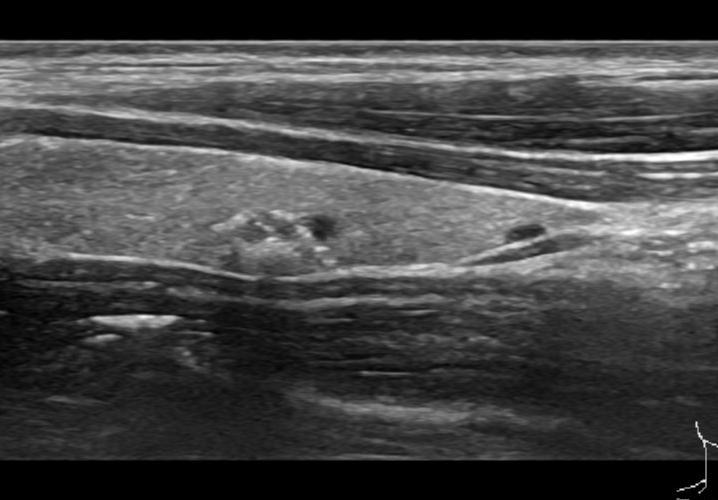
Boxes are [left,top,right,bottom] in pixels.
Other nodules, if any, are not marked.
Grey-scale thyroid ultrasound image.
Findings: A thyroid nodule is seen at [209,195,333,268].
Pathology: Malignant.